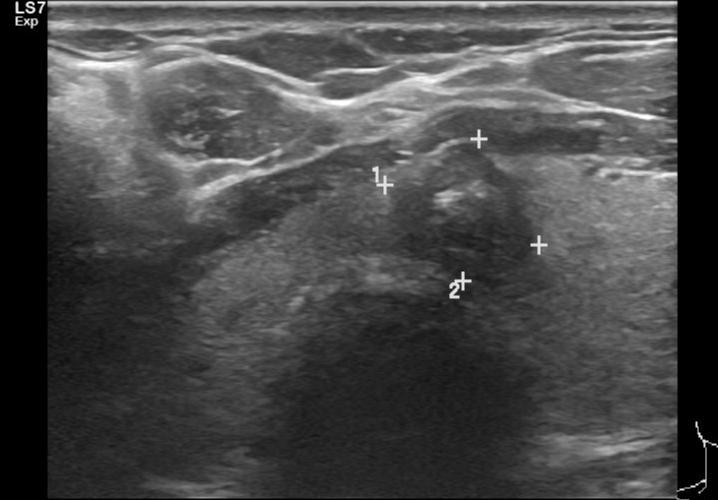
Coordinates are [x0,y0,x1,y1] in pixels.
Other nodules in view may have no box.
This is a B-mode ultrasound image of the thyroid gland.
{"nodules": [{"box": [400,140,541,280]}], "biopsy": "malignant"}